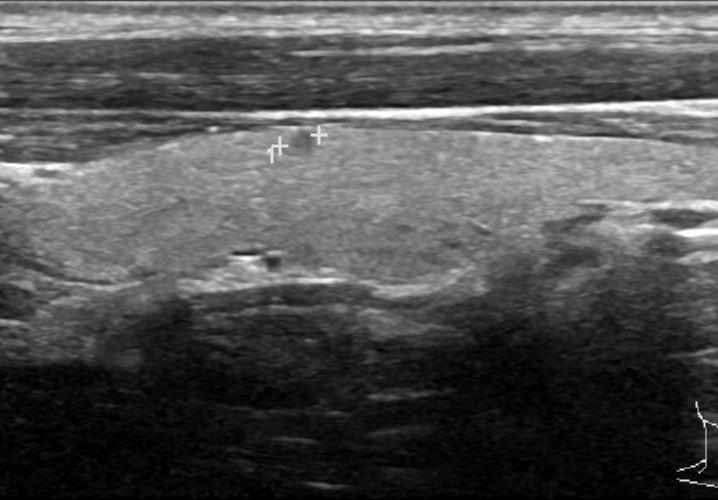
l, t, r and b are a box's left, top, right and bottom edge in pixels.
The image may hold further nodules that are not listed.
B-mode thyroid ultrasound.
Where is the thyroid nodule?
(l=283, t=123, r=315, b=158)
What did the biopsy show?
Biopsy showed a benign nodule.